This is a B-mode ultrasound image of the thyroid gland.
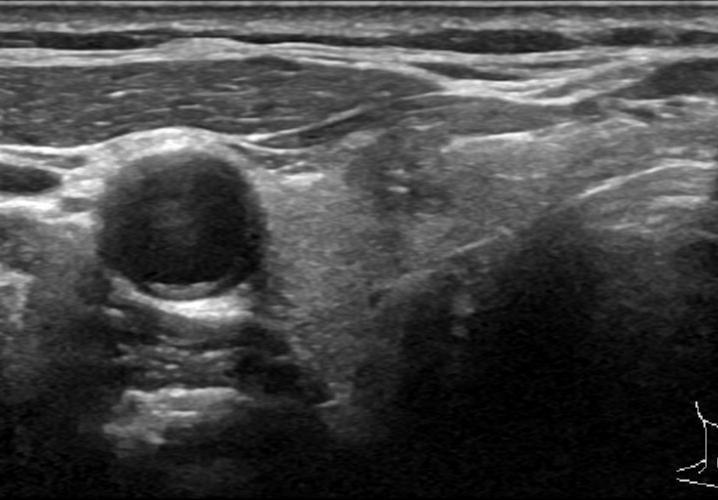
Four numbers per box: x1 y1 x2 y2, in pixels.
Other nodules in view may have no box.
Findings: Thyroid nodule at (341 119 454 222). It spans about a sixth of the image width.
Pathology: Malignant.